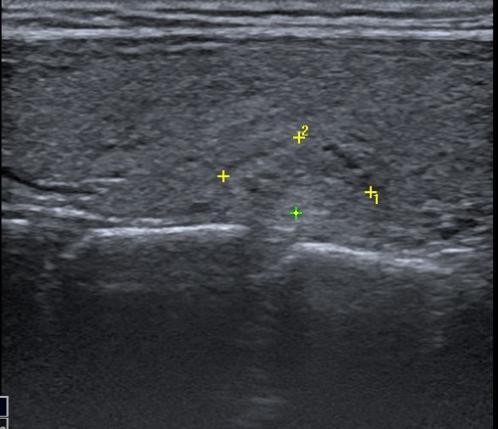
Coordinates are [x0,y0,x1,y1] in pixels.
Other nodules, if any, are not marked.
Neck ultrasound showing the thyroid, grey scale.
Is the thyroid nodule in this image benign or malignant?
Benign.
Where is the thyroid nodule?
The nodule is at [225,141,366,214].